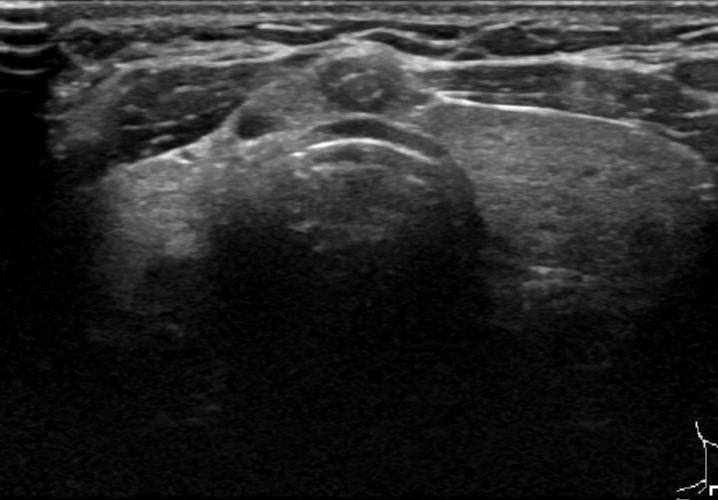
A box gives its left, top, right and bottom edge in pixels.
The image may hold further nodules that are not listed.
Thyroid sonogram, B-mode.
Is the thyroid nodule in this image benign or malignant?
It was malignant on biopsy.
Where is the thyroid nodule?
[317, 45, 409, 119]